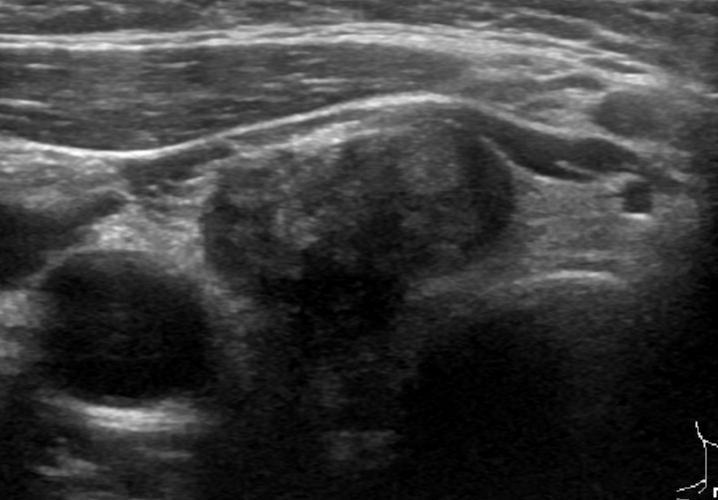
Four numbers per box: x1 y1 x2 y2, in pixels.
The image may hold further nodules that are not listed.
B-mode thyroid ultrasound.
Malignant nodule (biopsy-confirmed): (192 117 514 315).